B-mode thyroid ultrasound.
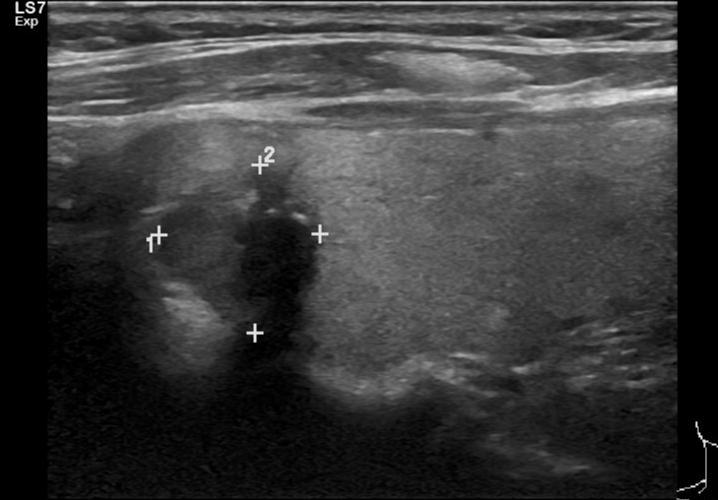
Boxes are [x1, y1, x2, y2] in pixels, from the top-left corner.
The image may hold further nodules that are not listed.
{"nodules": [{"box": [155, 171, 320, 328]}], "biopsy": "malignant"}